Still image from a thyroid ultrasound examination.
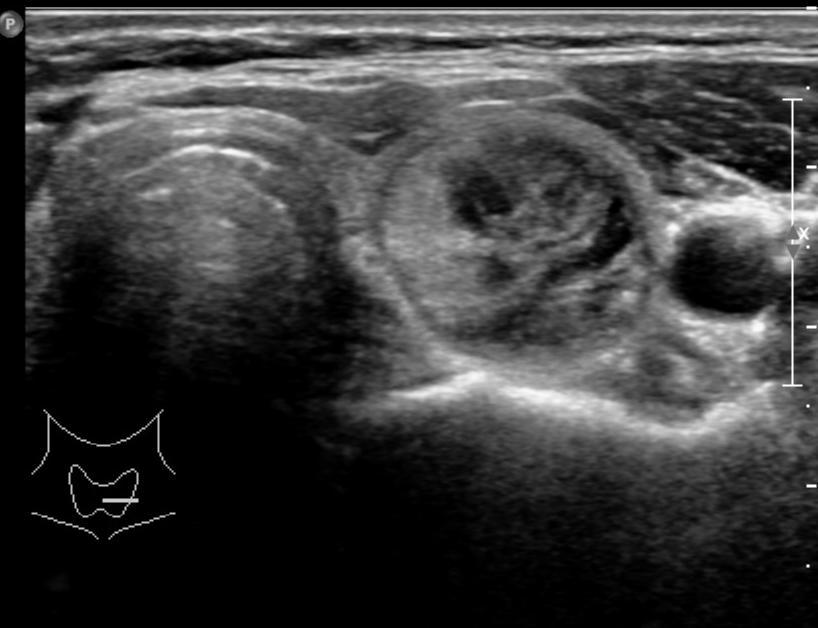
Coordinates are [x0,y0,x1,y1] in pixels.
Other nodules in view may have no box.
A thyroid nodule occupies [368,106,668,389]. Biopsy confirmed a malignant nodule.